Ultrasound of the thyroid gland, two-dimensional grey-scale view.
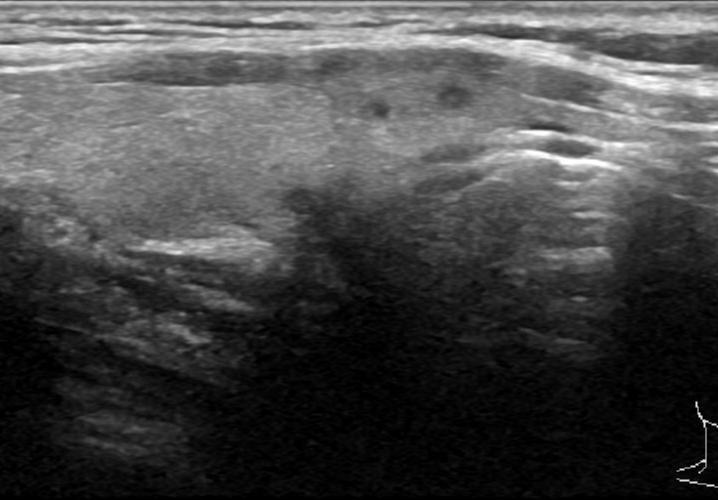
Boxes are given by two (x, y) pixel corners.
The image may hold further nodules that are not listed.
Finding: Thyroid nodule at (428, 80)-(479, 111).
Outcome: Benign nodule.